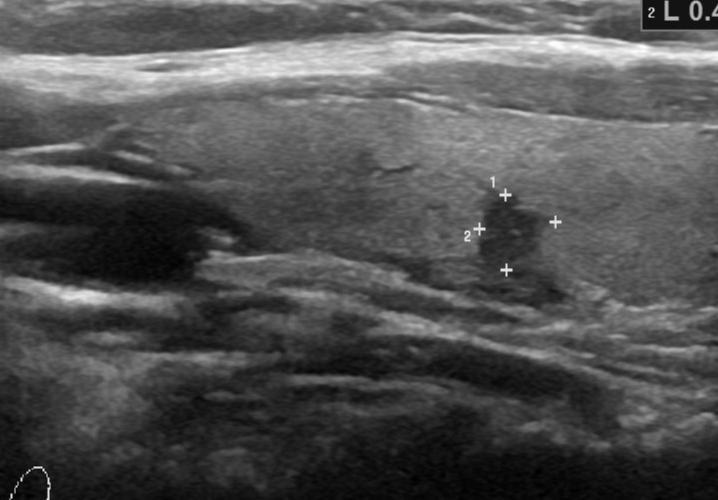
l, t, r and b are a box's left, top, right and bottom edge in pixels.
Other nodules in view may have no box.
This is a B-mode ultrasound image of the thyroid gland.
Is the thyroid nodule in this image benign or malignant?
Malignant.
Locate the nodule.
The nodule is at (l=482, t=191, r=555, b=274).